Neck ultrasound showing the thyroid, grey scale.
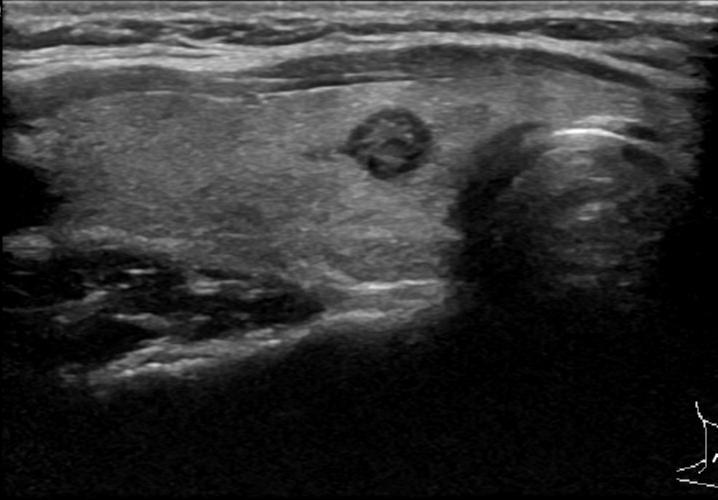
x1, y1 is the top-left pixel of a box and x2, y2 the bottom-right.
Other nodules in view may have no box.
Findings: There is a thyroid nodule at (x1=335 y1=99 x2=437 y2=183).
Pathology: Malignant nodule.